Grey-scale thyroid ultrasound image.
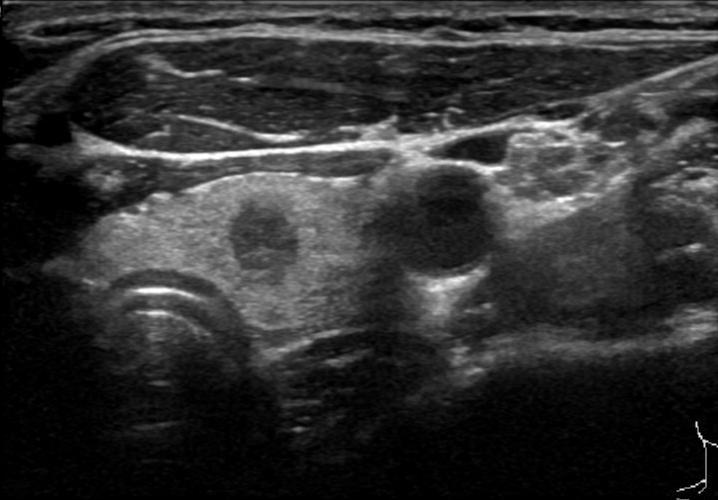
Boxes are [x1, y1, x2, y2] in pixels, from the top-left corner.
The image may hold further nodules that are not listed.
The nodule is at [220, 186, 301, 283]. Biopsy showed it to be malignant.